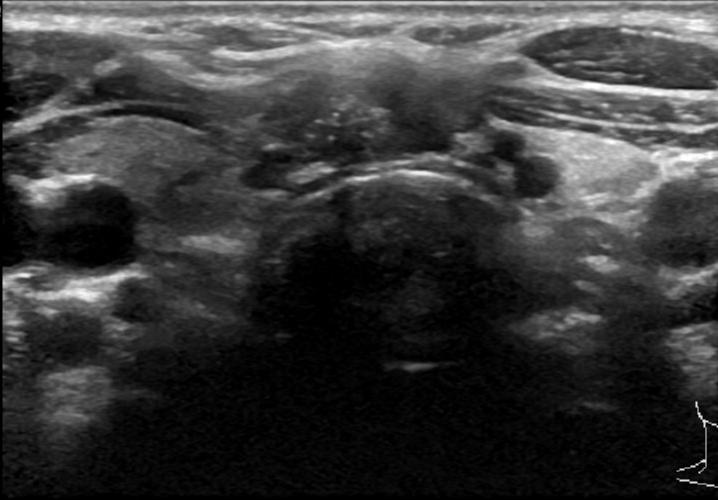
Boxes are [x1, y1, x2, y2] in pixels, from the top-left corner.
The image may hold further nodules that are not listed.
Ultrasound of the thyroid gland, two-dimensional grey-scale view.
{"nodules": [{"box": [248, 49, 501, 169]}], "biopsy": "malignant"}